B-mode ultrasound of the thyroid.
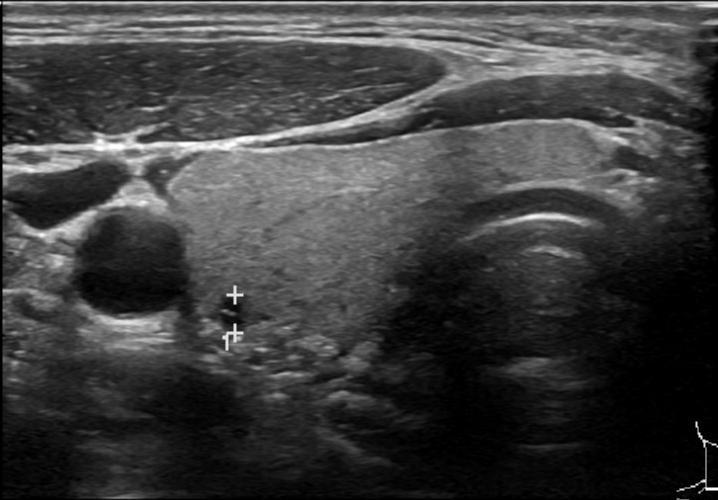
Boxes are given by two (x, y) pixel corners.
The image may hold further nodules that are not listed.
Thyroid nodule at (217, 299)-(255, 328). Its width is under a tenth of the image's. The biopsy-confirmed diagnosis is benign.